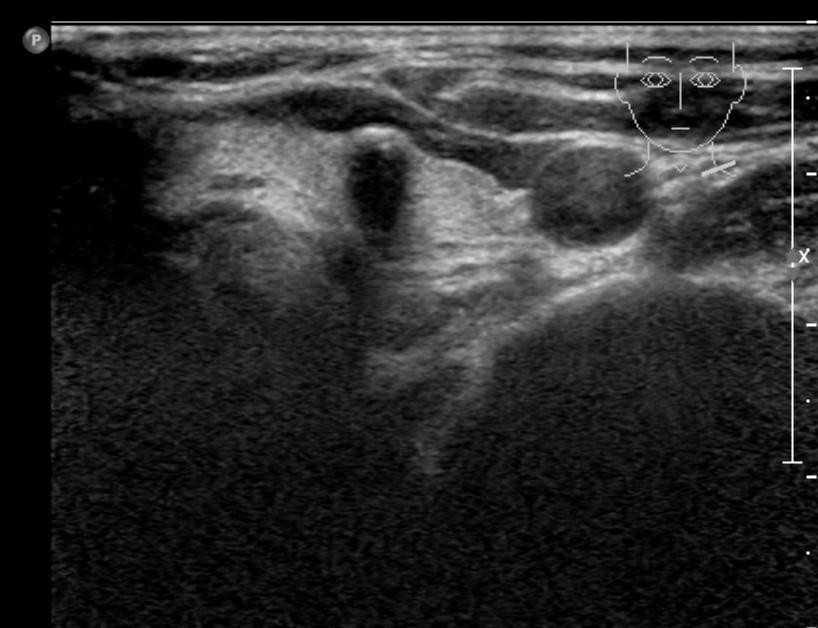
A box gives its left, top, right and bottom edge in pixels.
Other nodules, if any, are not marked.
Neck ultrasound showing the thyroid, grey scale.
A nodule lies at [336, 119, 422, 271]. Malignant on biopsy.